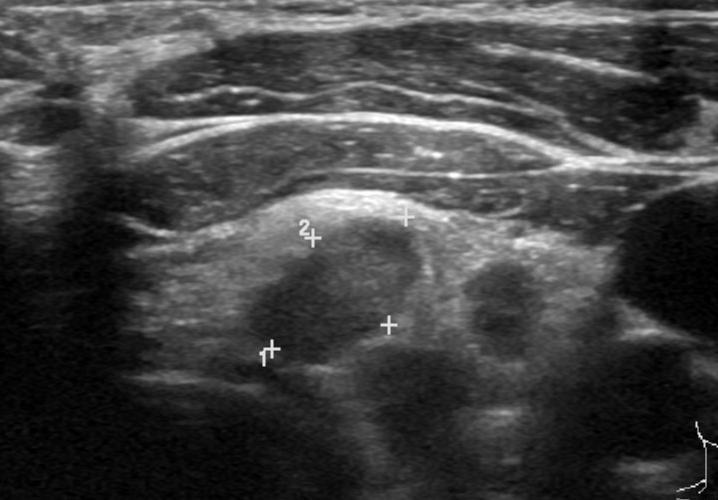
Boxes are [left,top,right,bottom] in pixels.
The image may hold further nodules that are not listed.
B-mode thyroid ultrasound.
Malignant nodule (biopsy-confirmed): [449,250,547,367].